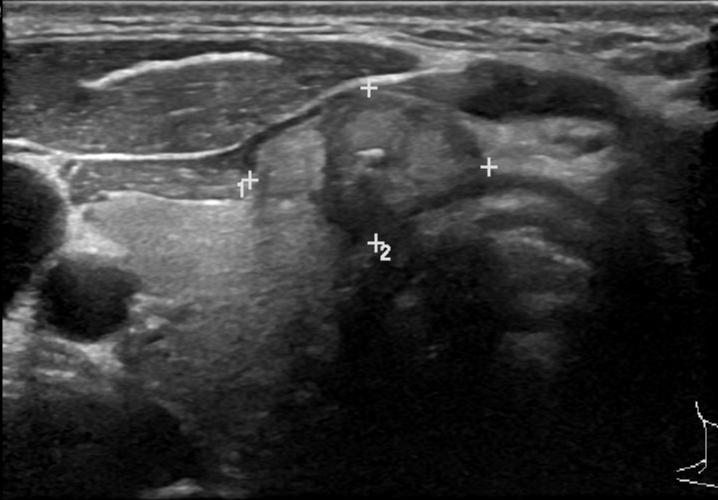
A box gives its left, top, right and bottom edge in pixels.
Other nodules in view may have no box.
Still image from a thyroid ultrasound examination.
Findings: A thyroid nodule is seen at [252, 81, 481, 226].
Pathology: Malignant.